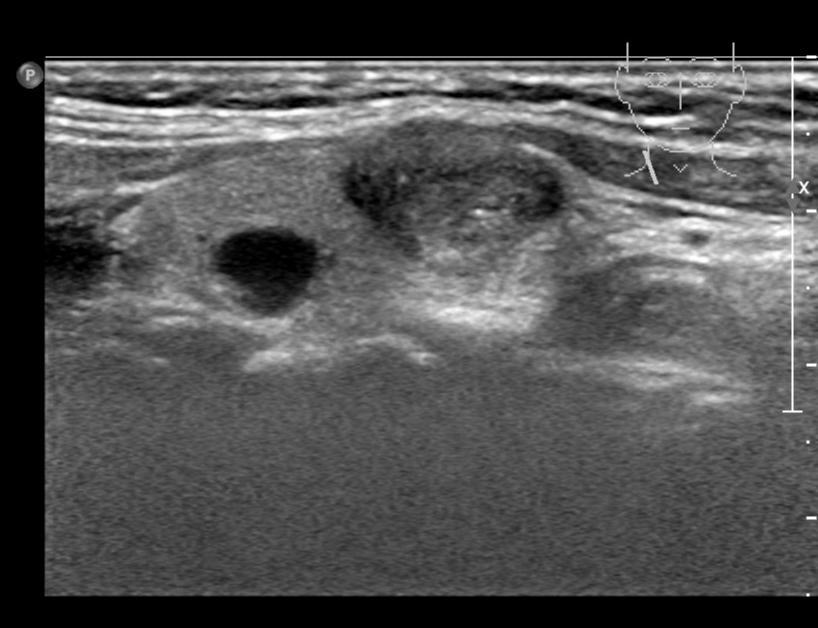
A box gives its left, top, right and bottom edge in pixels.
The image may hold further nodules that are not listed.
Ultrasound of the thyroid gland, two-dimensional grey-scale view.
A malignant thyroid nodule, confirmed by biopsy, at [333, 109, 578, 282].